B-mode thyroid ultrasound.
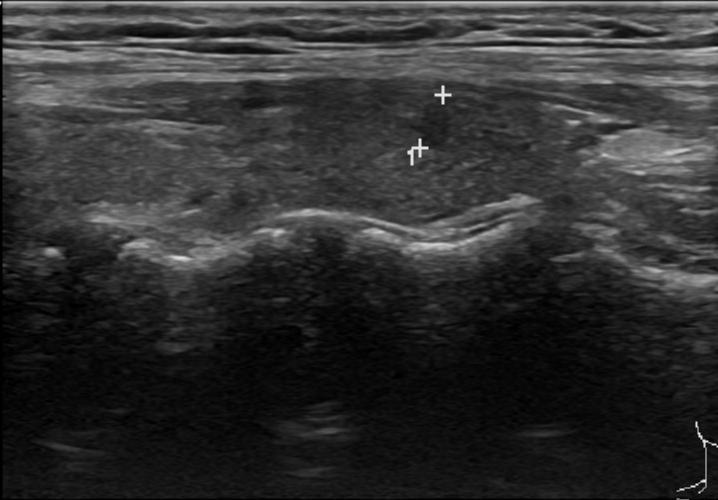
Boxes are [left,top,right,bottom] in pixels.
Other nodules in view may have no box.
Findings: A nodule lies at [416,93,452,146].
Pathology: Malignant nodule.